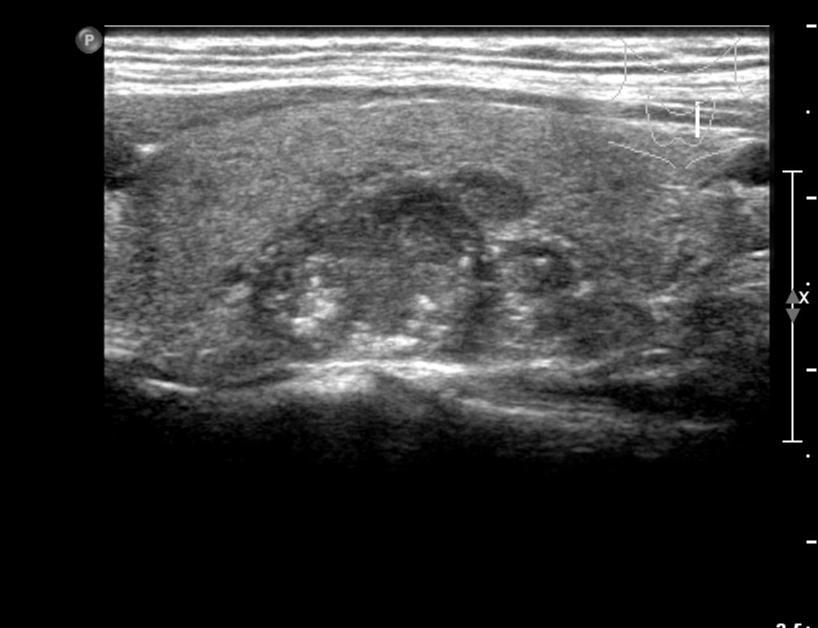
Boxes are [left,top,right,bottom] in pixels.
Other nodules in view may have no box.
B-mode ultrasound of the thyroid.
FINDINGS
The nodule is at [246,170,495,349].
BIOPSY
Malignant.